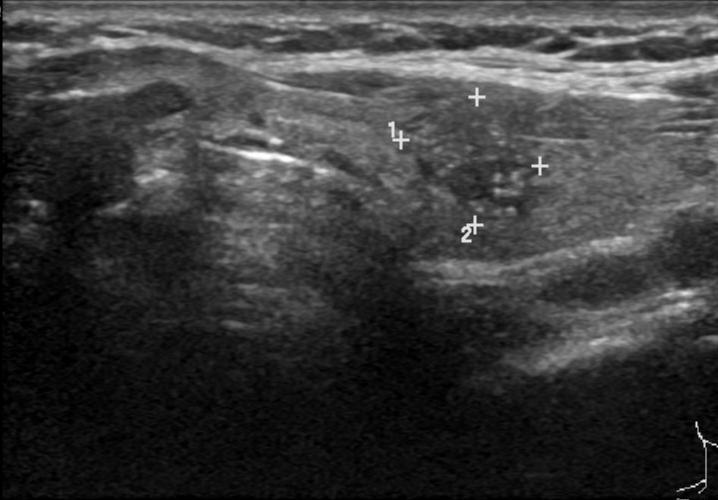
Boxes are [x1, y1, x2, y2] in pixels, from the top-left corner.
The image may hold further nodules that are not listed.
Thyroid sonogram, B-mode.
Pathology: malignant
Location: [394, 94, 537, 215]